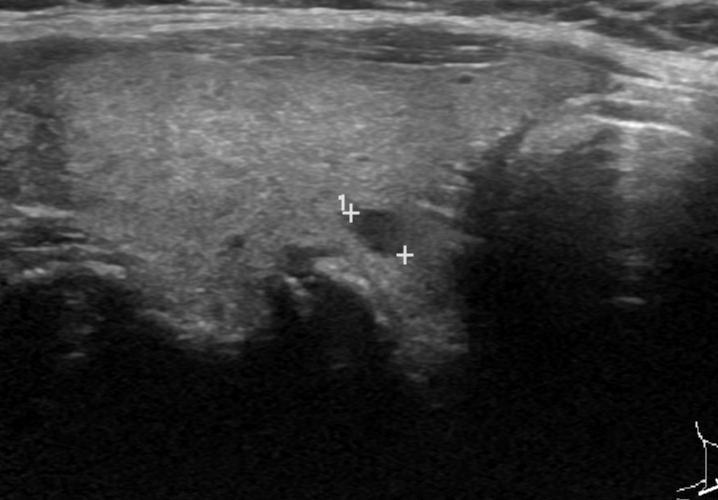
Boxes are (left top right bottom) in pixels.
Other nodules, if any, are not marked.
This is a B-mode ultrasound image of the thyroid gland.
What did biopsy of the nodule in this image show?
Benign on biopsy.
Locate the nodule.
At (349 198 404 255).